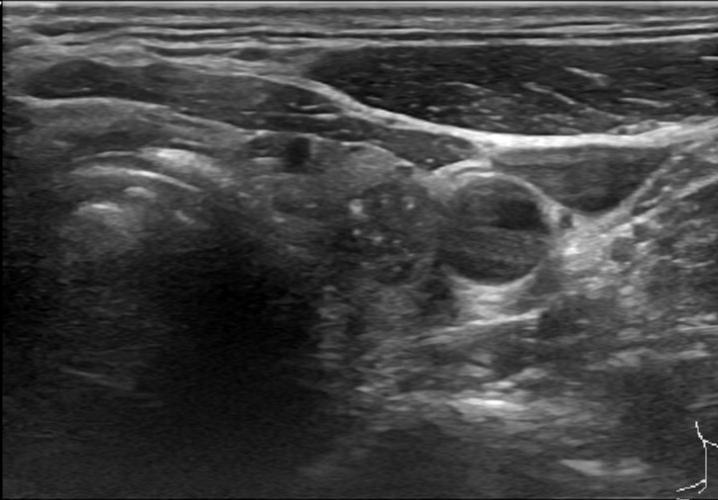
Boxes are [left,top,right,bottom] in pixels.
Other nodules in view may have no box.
Still image from a thyroid ultrasound examination.
A nodule lies at [329,170,432,294]. Malignant on biopsy.